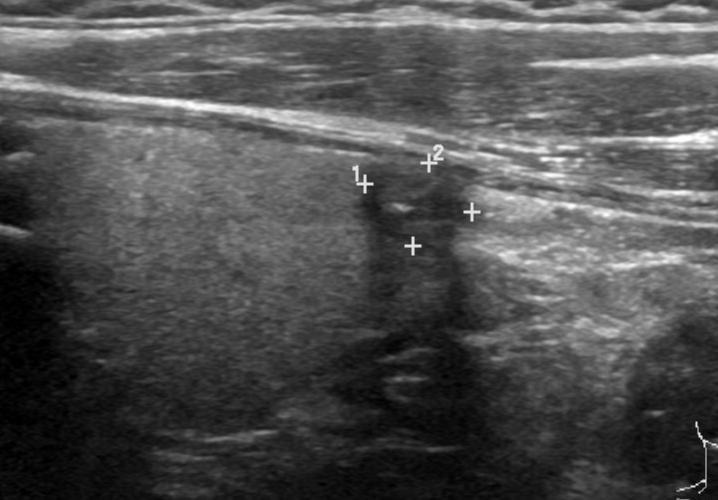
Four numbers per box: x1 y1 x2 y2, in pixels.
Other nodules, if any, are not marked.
Ultrasound of the thyroid gland, two-dimensional grey-scale view.
nodule box: (356 152 474 251)
biopsy: malignant